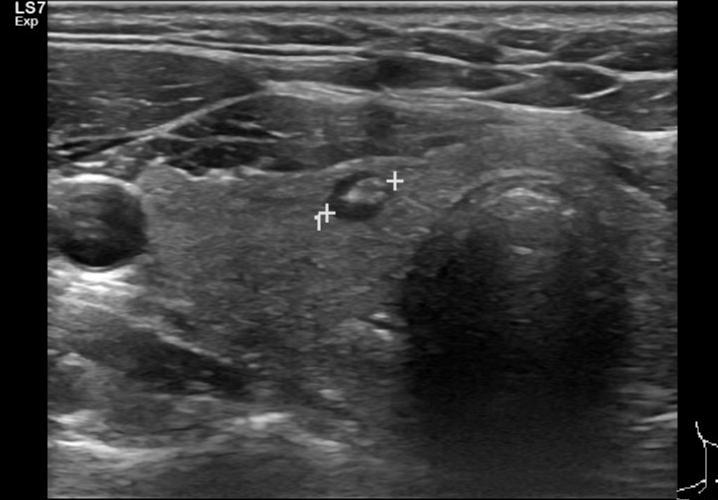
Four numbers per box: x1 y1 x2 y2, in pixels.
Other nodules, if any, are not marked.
Still image from a thyroid ultrasound examination.
The nodule is at (327 163 388 231). Malignant on biopsy.